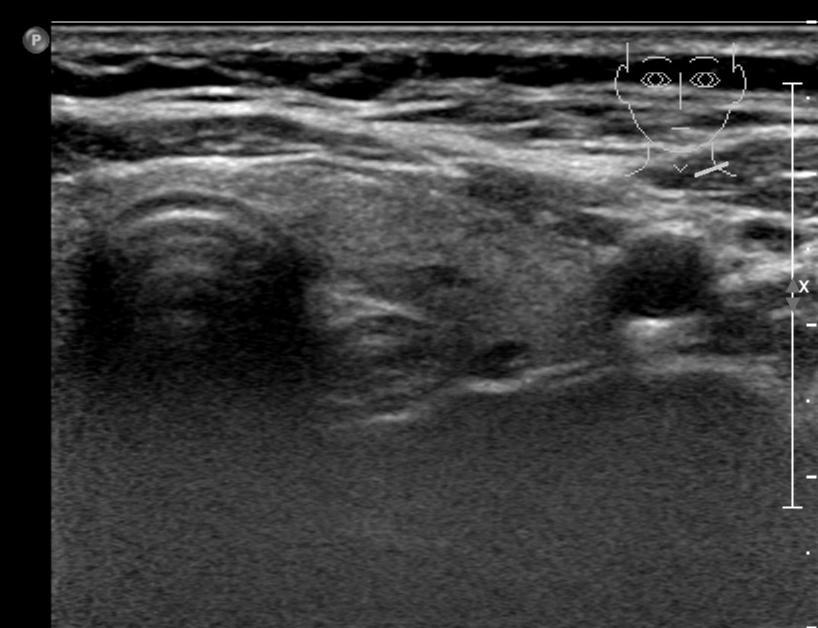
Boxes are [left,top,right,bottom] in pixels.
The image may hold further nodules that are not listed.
Ultrasound of the thyroid gland, two-dimensional grey-scale view.
A benign thyroid nodule, confirmed by biopsy, at [448,330,539,393].